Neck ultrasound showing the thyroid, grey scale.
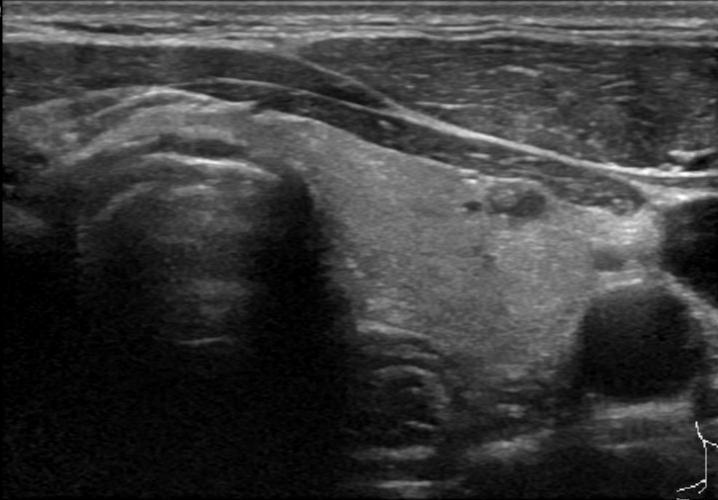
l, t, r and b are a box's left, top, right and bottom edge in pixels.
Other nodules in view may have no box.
nodule box: (l=485, t=176, r=546, b=226)
biopsy: benign